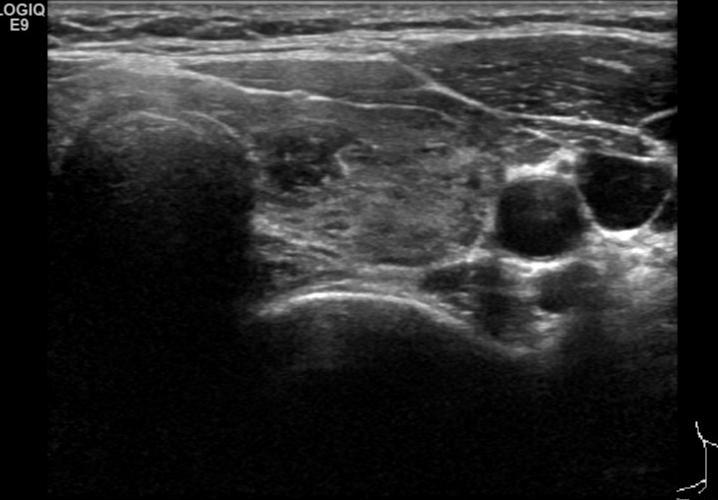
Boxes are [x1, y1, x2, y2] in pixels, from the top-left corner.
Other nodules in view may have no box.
Grey-scale thyroid ultrasound image.
{"nodules": [{"box": [242, 108, 370, 202]}], "biopsy": "malignant"}